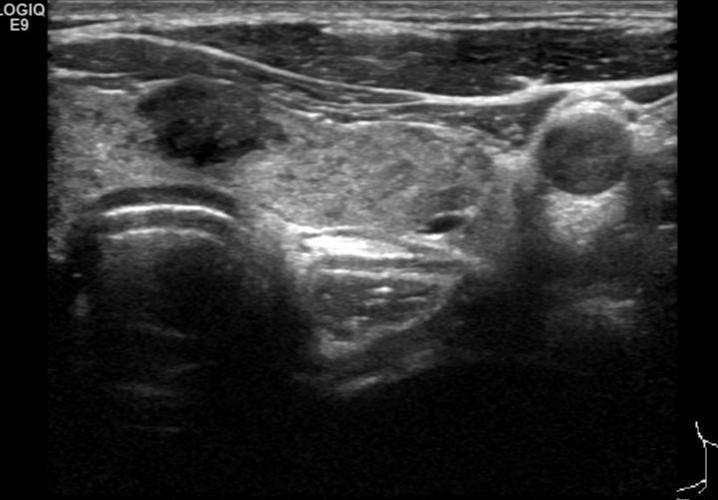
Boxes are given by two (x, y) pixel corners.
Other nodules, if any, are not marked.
Ultrasound of the thyroid gland, two-dimensional grey-scale view.
A thyroid nodule occupies (133, 70)-(297, 178). Biopsy confirmed a malignant nodule.